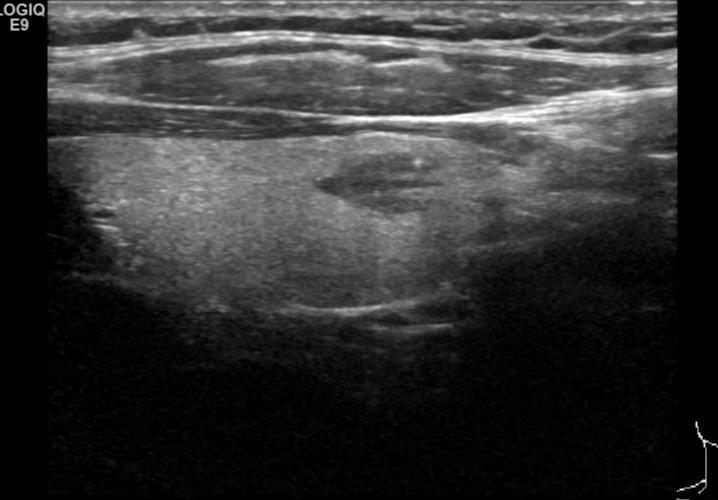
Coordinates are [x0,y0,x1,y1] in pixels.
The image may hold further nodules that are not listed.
Still image from a thyroid ultrasound examination.
{"nodules": [{"box": [309,143,450,221]}], "biopsy": "malignant"}